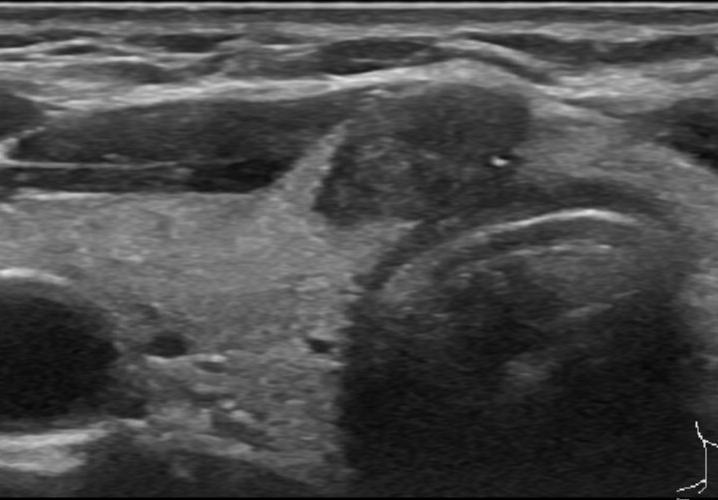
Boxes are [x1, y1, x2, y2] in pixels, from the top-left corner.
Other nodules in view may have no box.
B-mode thyroid ultrasound.
FINDINGS
A thyroid nodule occupies [313, 76, 537, 227].
BIOPSY
Malignant nodule.